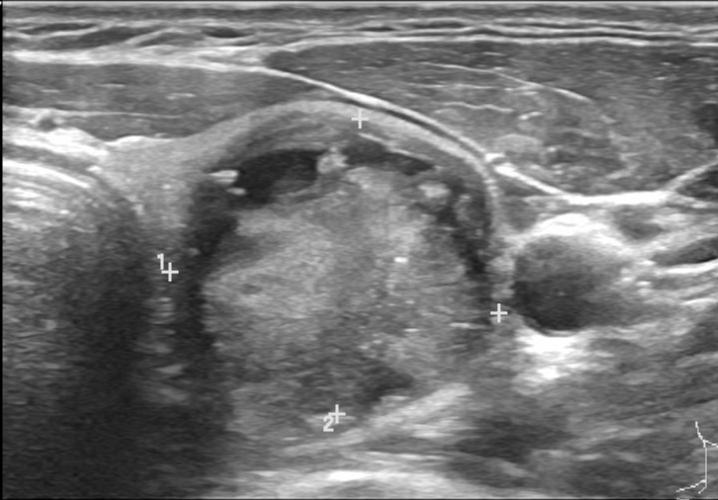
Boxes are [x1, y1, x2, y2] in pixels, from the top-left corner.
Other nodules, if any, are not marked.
This is a B-mode ultrasound image of the thyroid gland.
nodule box: [169, 122, 494, 409]
biopsy: malignant